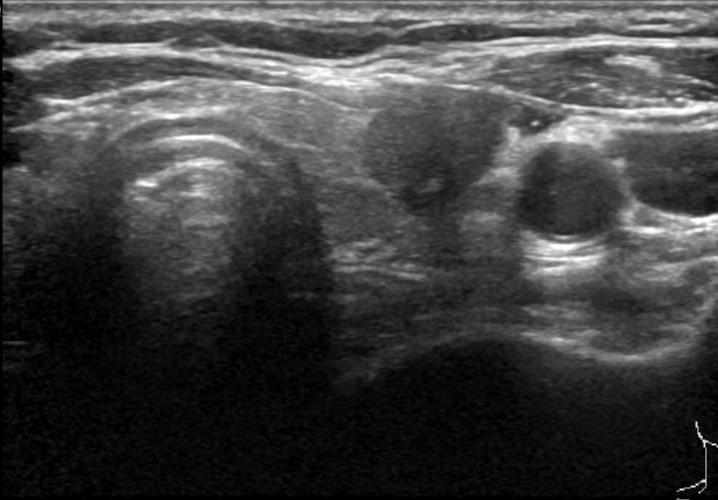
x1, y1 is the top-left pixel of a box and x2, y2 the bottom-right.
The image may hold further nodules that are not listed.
Ultrasound of the thyroid gland, two-dimensional grey-scale view.
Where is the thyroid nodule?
The nodule is at (x1=350 y1=95 x2=513 y2=220).
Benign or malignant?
Malignant on biopsy.